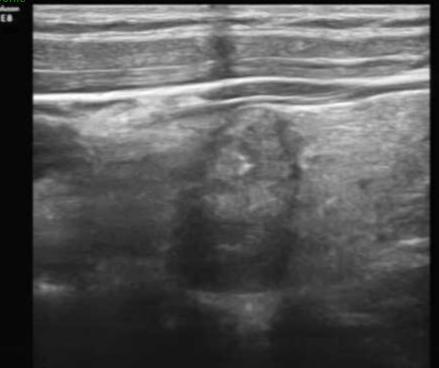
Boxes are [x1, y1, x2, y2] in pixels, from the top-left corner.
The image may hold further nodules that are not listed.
Ultrasound of the thyroid gland, two-dimensional grey-scale view.
{"nodules": [{"box": [188, 102, 308, 232]}], "biopsy": "malignant"}